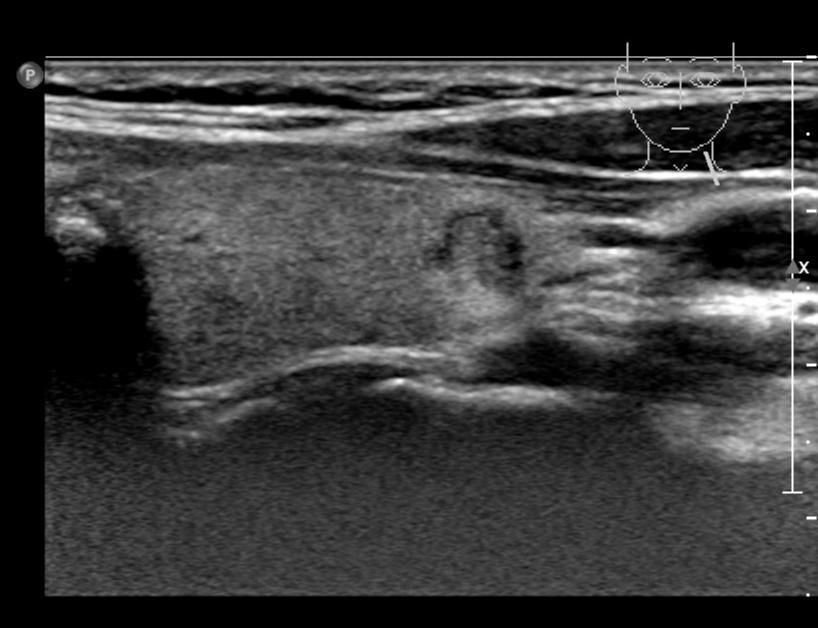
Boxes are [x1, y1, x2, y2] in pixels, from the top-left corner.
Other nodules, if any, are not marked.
This is a B-mode ultrasound image of the thyroid gland.
The nodule is at [426, 196, 529, 312]. It was malignant on biopsy.